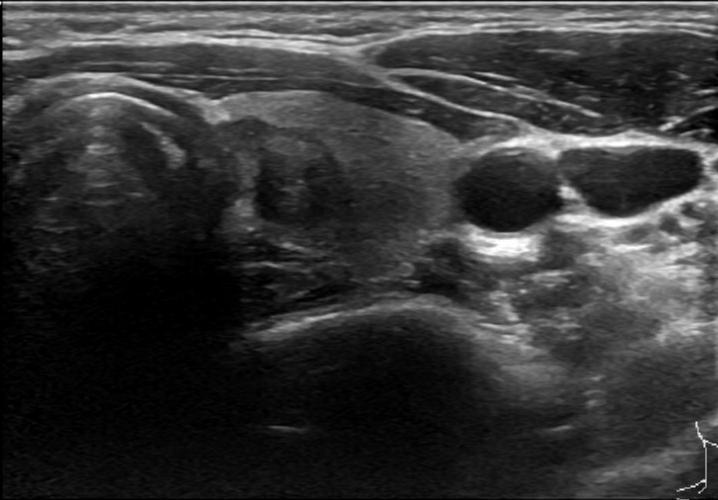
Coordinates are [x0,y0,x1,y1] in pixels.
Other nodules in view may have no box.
Still image from a thyroid ultrasound examination.
{"nodules": [{"box": [241,121,362,232]}], "biopsy": "malignant"}